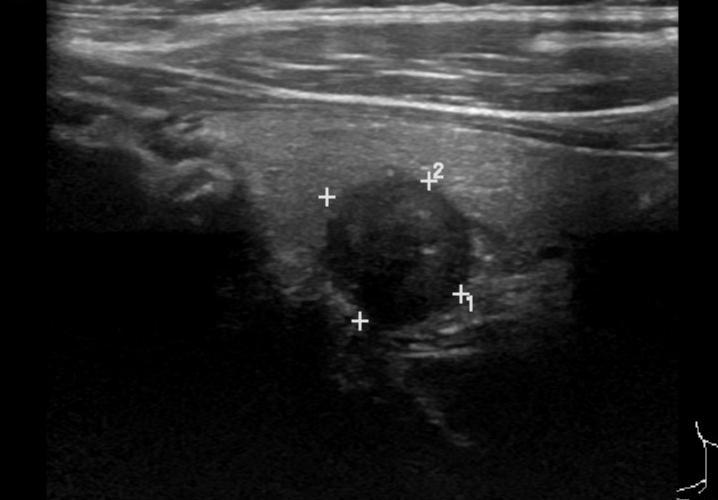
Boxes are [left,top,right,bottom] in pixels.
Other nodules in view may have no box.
Neck ultrasound showing the thyroid, grey scale.
At [323,164,470,319] there is a thyroid nodule that proved malignant on biopsy. It spans about a fifth of the image width.